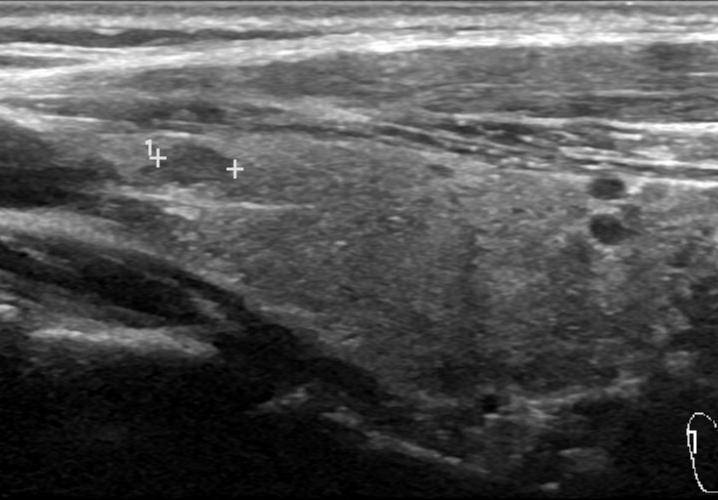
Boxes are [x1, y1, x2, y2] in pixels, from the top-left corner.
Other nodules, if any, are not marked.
B-mode thyroid ultrasound.
A thyroid nodule occupies [161, 134, 234, 192]. Biopsy confirmed a benign nodule.